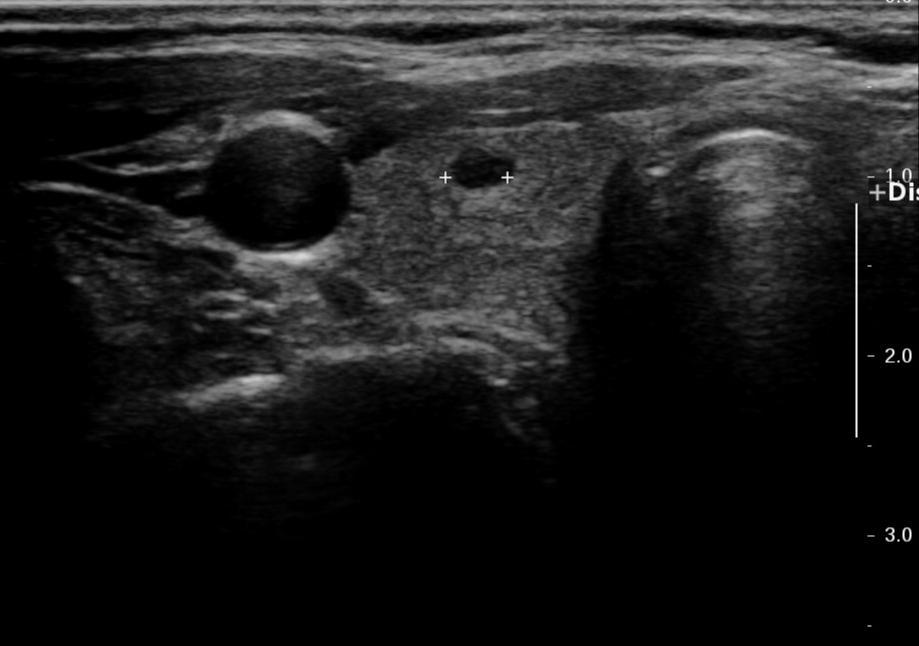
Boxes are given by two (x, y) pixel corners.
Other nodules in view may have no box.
B-mode ultrasound of the thyroid.
Benign nodule (biopsy-confirmed): (440, 134)-(509, 205).